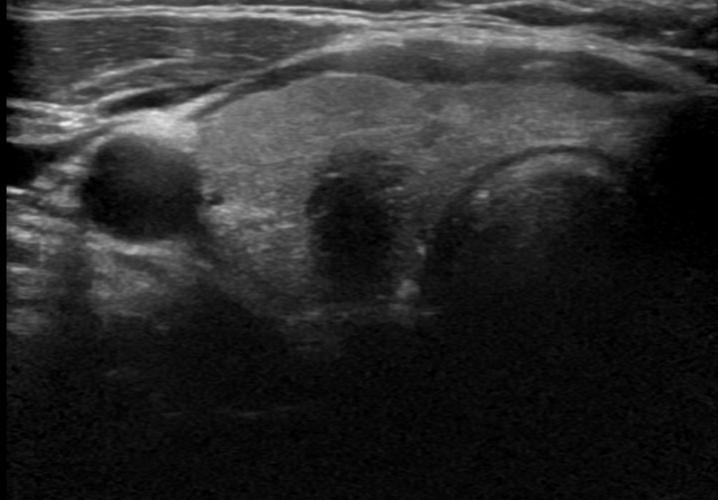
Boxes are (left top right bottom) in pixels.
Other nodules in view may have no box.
B-mode thyroid ultrasound.
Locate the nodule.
The nodule is at (297 139 413 274).
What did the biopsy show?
It was malignant on biopsy.